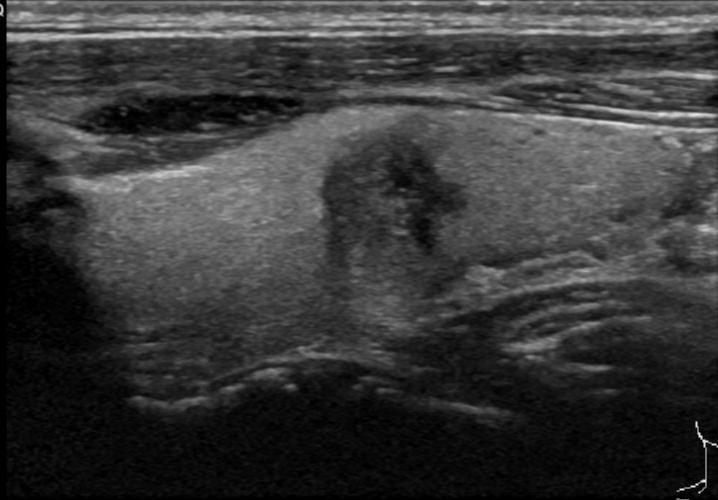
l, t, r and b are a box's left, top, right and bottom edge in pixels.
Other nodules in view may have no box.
B-mode thyroid ultrasound.
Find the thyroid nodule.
At (l=311, t=118, r=479, b=262).
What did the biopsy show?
Malignant on biopsy.